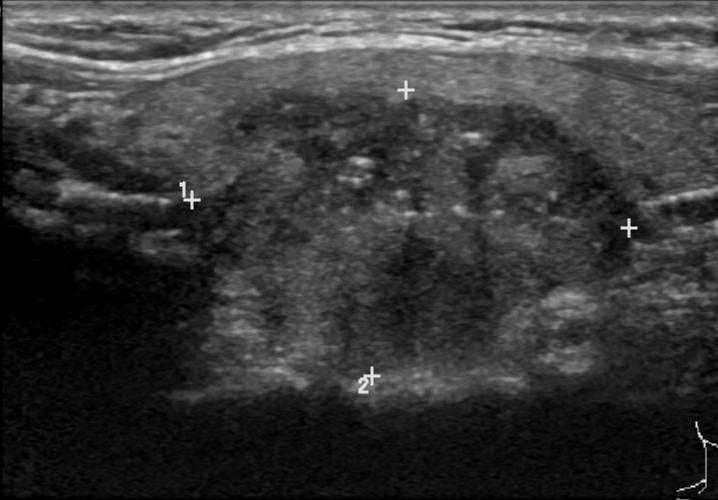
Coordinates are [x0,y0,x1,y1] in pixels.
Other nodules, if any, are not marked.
Ultrasound of the thyroid gland, two-dimensional grey-scale view.
{"nodules": [{"box": [188,78,645,404]}], "biopsy": "malignant"}